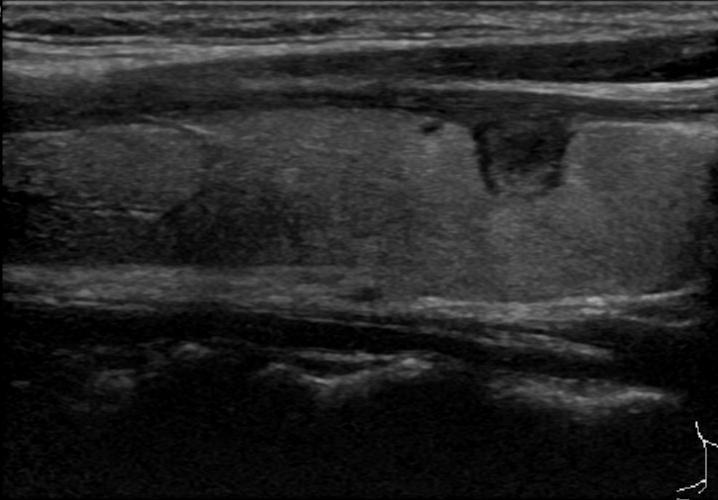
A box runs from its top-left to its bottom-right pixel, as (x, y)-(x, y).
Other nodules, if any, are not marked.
B-mode ultrasound of the thyroid.
Ultrasound: A thyroid nodule is seen at (471, 111)-(583, 206).
Biopsy: Malignant nodule.